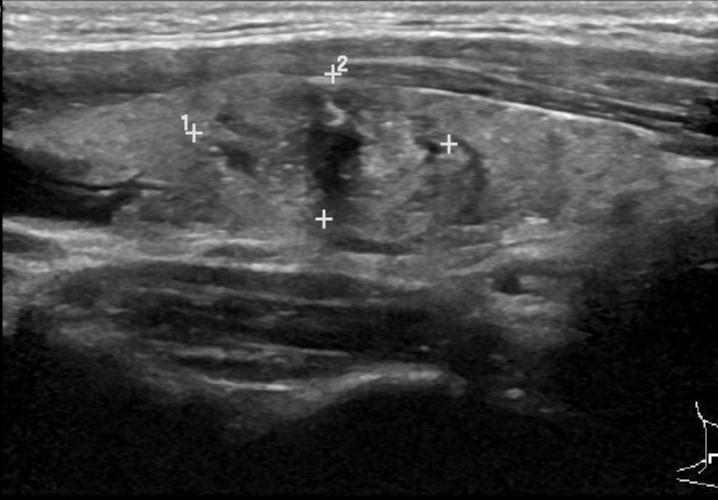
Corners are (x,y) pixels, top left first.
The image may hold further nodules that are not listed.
B-mode ultrasound of the thyroid.
Finding: A thyroid nodule occupies (191,69) to (491,249). Its width is about two fifths of the image's.
Outcome: Malignant nodule.